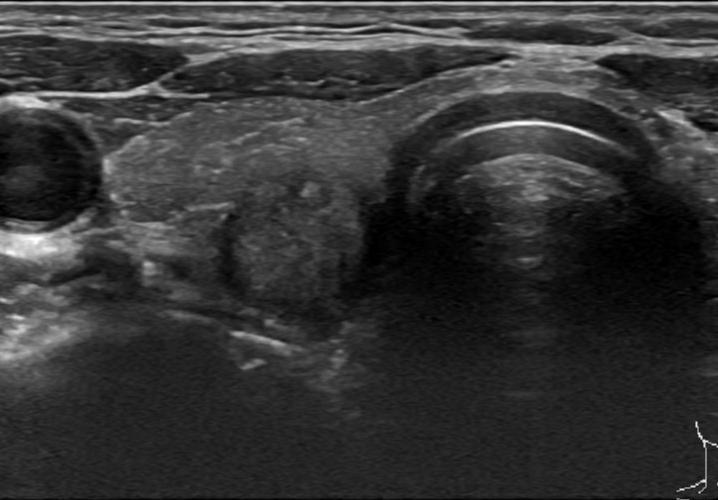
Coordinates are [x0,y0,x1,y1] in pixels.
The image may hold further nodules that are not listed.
Thyroid sonogram, B-mode.
The nodule is at [209,154,374,345]. Biopsy result: malignant.